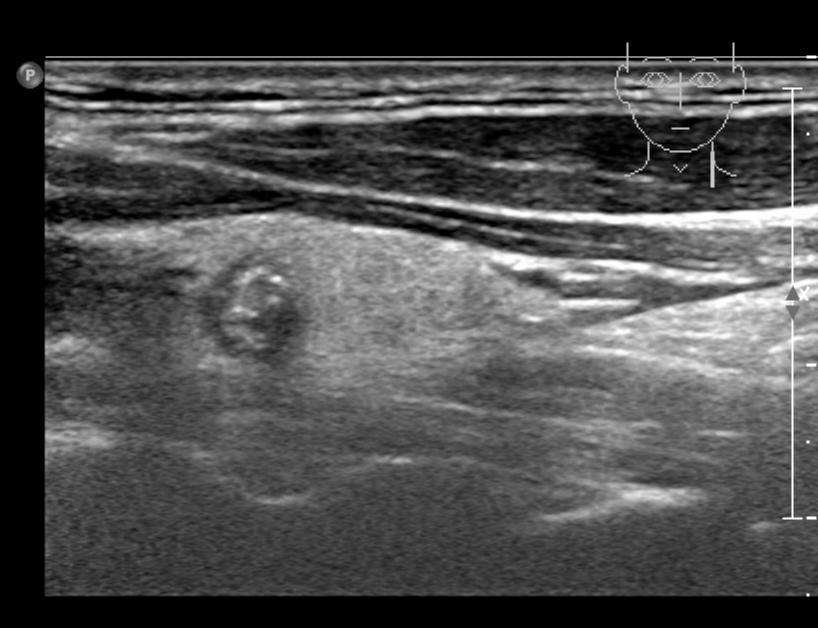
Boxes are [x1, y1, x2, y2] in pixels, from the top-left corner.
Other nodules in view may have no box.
Ultrasound of the thyroid gland, two-dimensional grey-scale view.
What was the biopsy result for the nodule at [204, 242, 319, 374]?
Biopsy showed a malignant nodule.